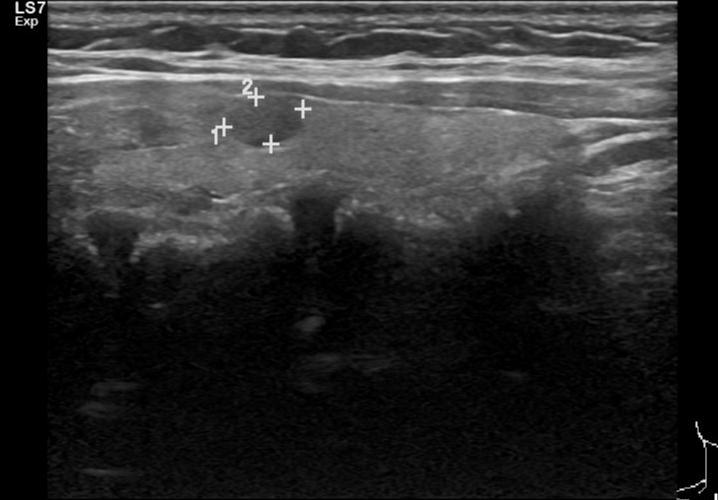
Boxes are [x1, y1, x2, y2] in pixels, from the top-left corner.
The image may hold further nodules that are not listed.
Ultrasound of the thyroid gland, two-dimensional grey-scale view.
Ultrasound: A nodule lies at [225, 97, 301, 143].
Biopsy: Benign nodule.